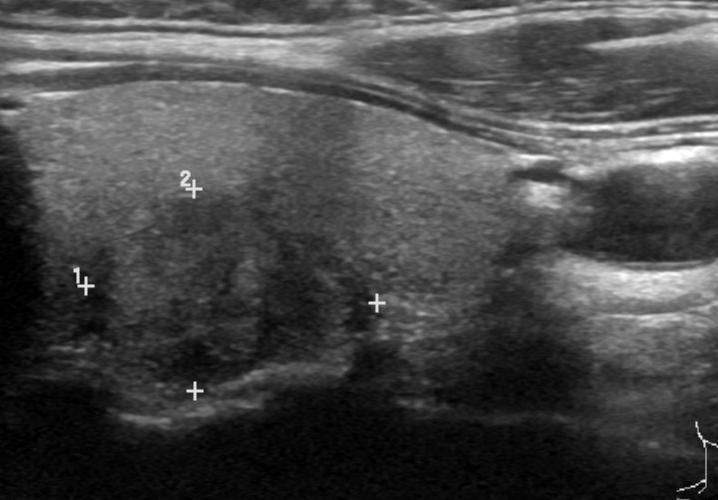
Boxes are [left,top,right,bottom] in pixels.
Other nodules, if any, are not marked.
This is a B-mode ultrasound image of the thyroid gland.
A nodule lies at [86,194,374,381]. Biopsy confirmed a malignant nodule.